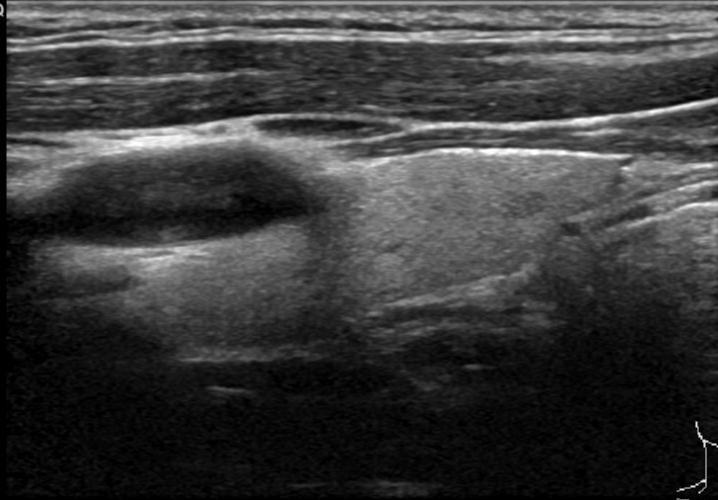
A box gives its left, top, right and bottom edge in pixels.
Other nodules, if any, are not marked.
Grey-scale thyroid ultrasound image.
Ultrasound: Thyroid nodule at [25, 148, 324, 262]. It spans about two fifths of the image width.
Biopsy: Benign.